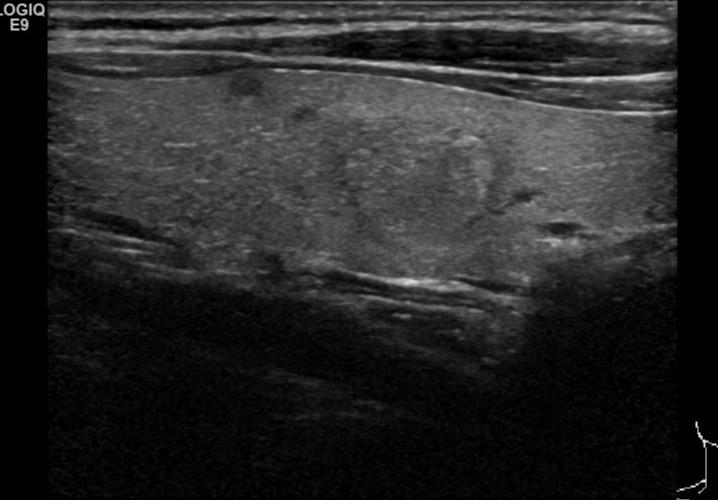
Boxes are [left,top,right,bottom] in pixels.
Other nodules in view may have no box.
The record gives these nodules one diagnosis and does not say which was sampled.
B-mode thyroid ultrasound.
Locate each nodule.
Two nodules, left to right: [211,68,276,100]; [332,111,504,249].
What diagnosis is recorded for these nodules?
One diagnosis is recorded for this image: benign.